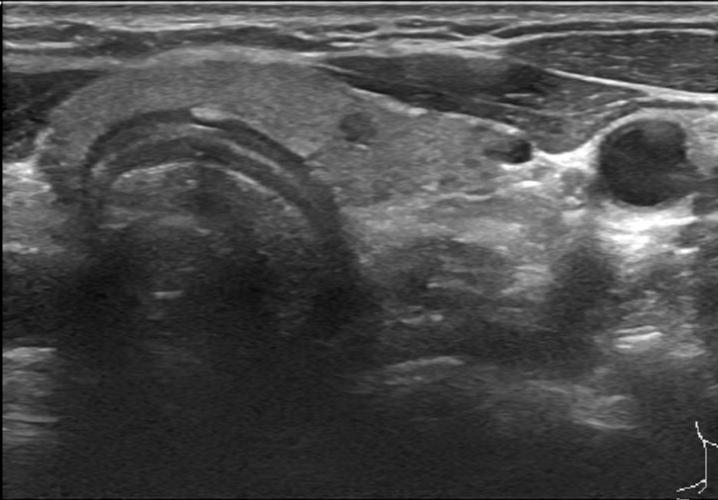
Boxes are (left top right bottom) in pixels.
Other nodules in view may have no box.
Thyroid sonogram, B-mode.
There is a thyroid nodule at (328 98 382 154). It spans less than a tenth of the image width. Biopsy confirmed a benign nodule.